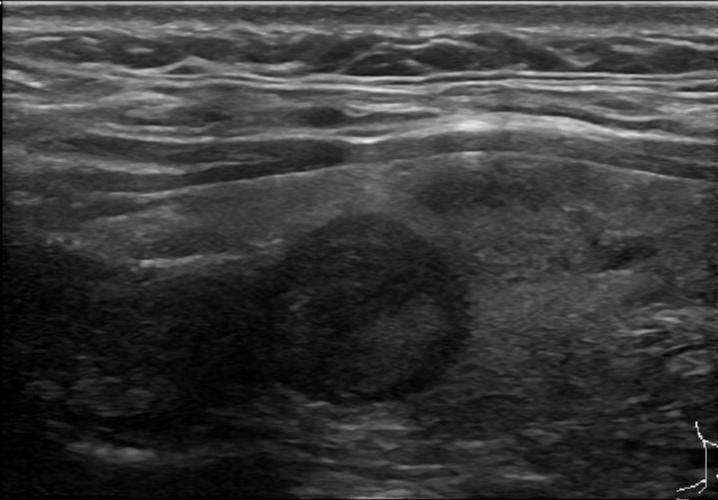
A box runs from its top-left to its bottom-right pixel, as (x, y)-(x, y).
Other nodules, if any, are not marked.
B-mode ultrasound of the thyroid.
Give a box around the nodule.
At (257, 196)-(476, 429).
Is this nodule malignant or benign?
Malignant on biopsy.